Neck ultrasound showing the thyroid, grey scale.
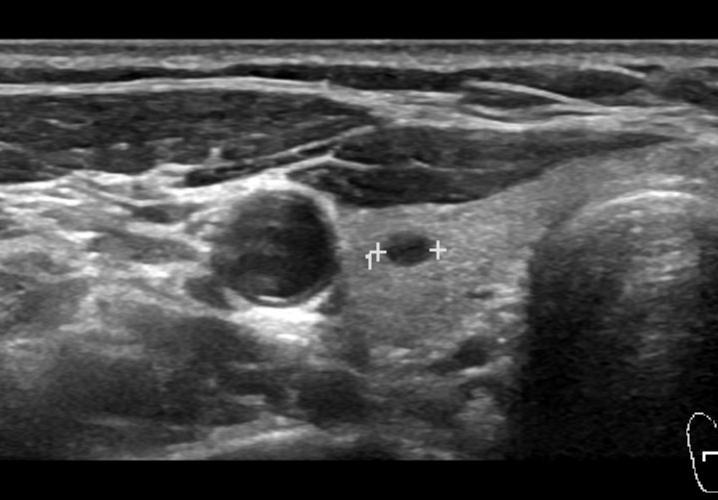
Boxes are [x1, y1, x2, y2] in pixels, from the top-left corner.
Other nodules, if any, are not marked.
{"nodules": [{"box": [381, 224, 436, 271]}], "biopsy": "benign"}